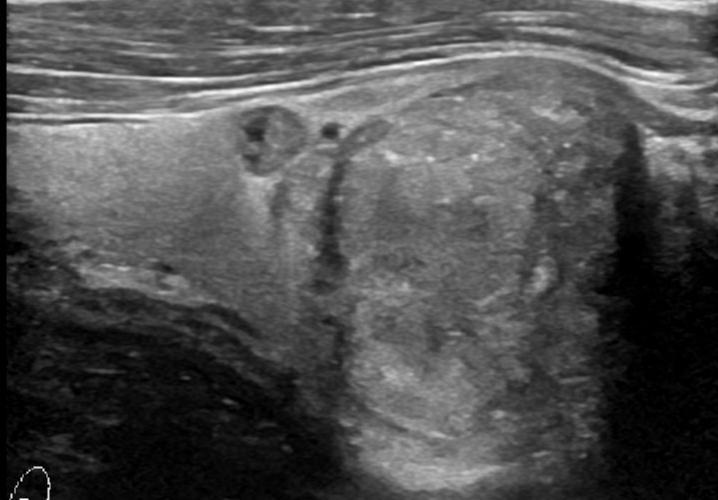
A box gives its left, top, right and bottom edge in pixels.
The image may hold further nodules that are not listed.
B-mode ultrasound of the thyroid.
Malignant nodule (biopsy-confirmed): [305, 57, 653, 471].